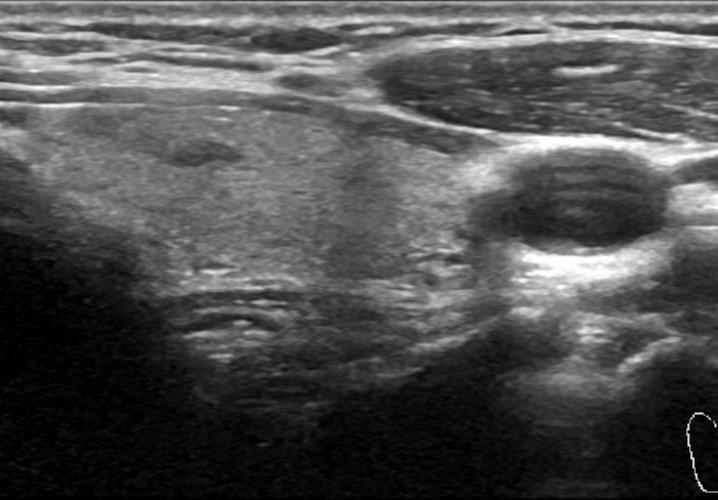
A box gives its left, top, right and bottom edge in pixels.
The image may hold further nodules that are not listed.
B-mode ultrasound of the thyroid.
Benign nodule (biopsy-confirmed): [163, 133, 244, 177].